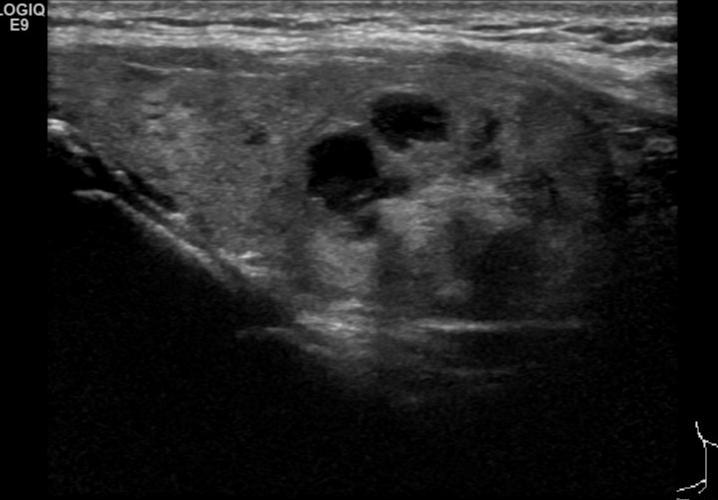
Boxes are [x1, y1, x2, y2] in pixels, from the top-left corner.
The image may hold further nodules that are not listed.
Grey-scale thyroid ultrasound image.
At [281, 66, 607, 333] there is a thyroid nodule that proved benign on biopsy.